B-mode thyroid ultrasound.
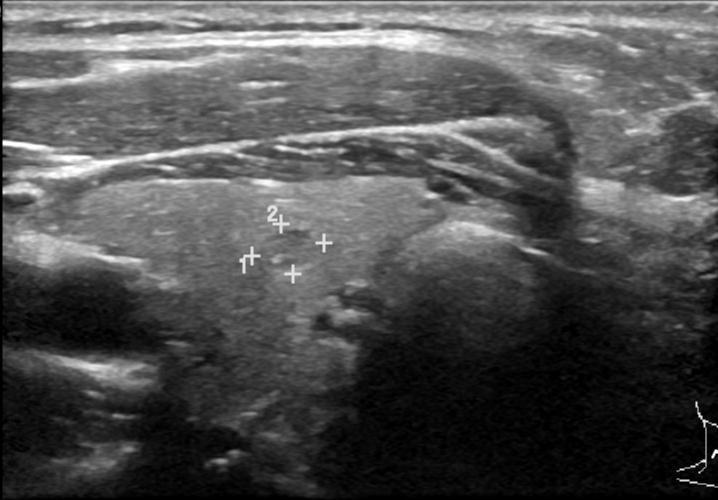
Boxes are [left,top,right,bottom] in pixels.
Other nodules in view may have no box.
Thyroid nodule at [256,228,319,269]. The biopsy-confirmed diagnosis is benign.